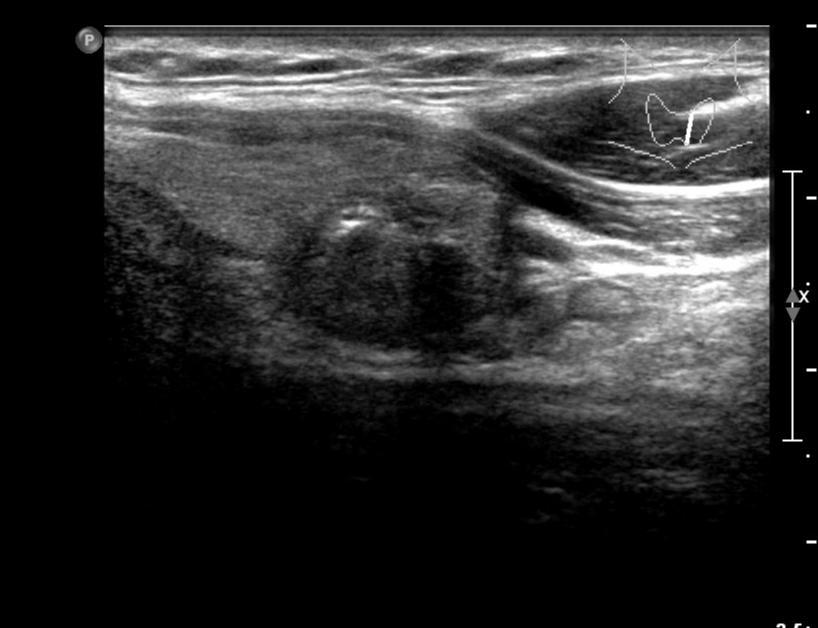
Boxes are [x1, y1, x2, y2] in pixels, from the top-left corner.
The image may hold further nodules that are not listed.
Grey-scale thyroid ultrasound image.
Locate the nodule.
[265, 157, 523, 362]
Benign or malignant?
Malignant on biopsy.